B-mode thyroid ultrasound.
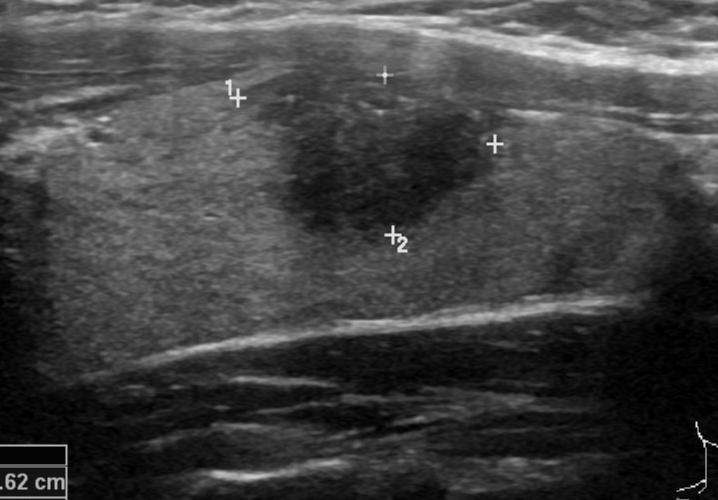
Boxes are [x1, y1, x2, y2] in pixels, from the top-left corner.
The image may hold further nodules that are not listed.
{"nodules": [{"box": [248, 70, 489, 240]}], "biopsy": "malignant"}